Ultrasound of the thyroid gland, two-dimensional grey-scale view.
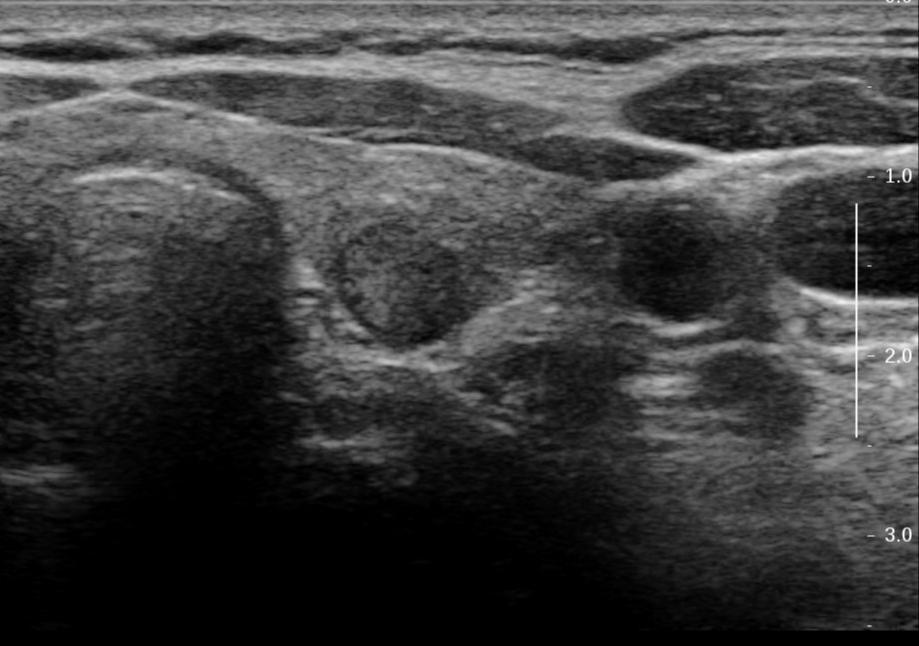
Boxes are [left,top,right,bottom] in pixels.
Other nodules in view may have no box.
Malignant nodule (biopsy-confirmed): [322,207,474,369].